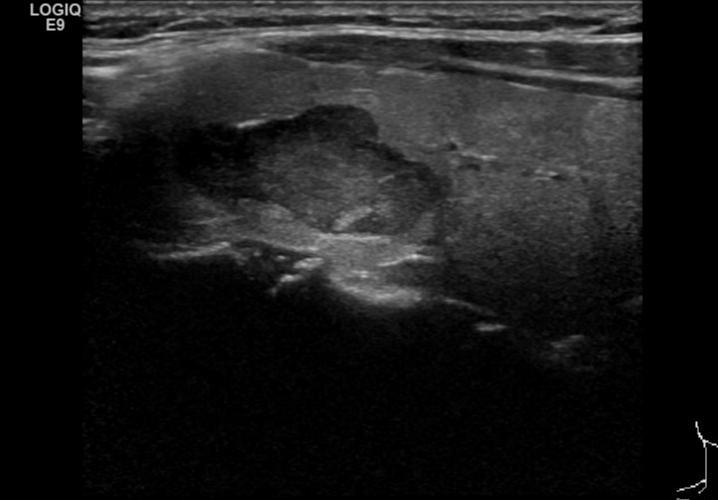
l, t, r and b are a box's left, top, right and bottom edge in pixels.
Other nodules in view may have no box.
B-mode ultrasound of the thyroid.
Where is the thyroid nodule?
(l=177, t=95, r=465, b=244)
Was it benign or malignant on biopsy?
Malignant on biopsy.